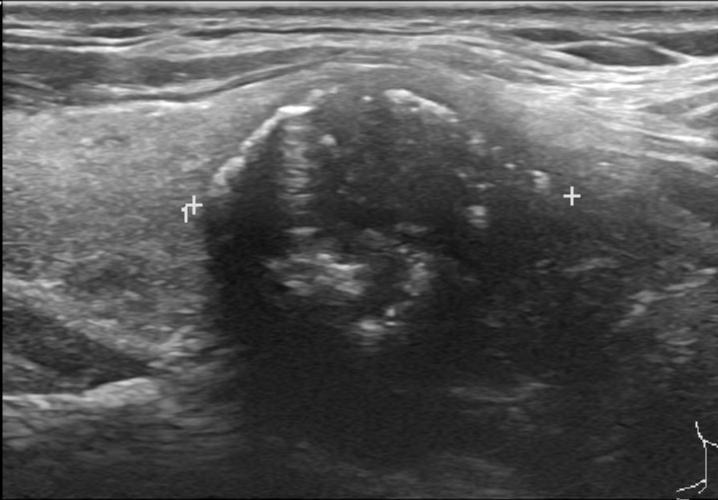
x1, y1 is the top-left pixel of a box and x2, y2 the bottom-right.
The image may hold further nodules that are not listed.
Ultrasound of the thyroid gland, two-dimensional grey-scale view.
A malignant thyroid nodule, confirmed by biopsy, at (x1=207 y1=69 x2=554 y2=359).